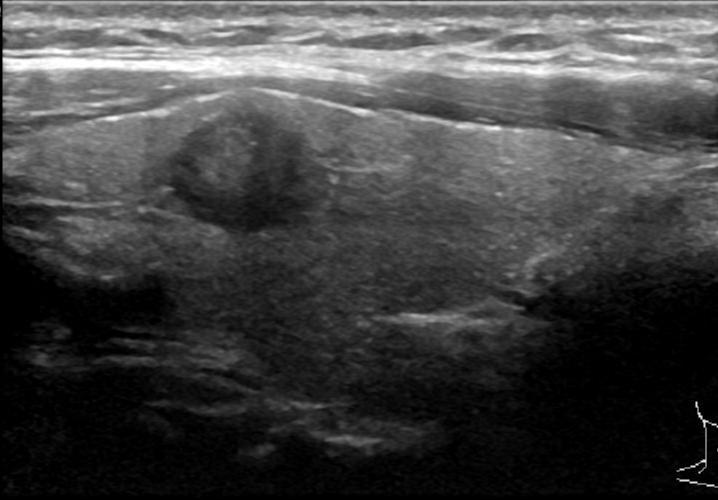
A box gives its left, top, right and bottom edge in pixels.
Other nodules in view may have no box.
B-mode thyroid ultrasound.
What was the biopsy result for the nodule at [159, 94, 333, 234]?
Biopsy showed a malignant nodule.